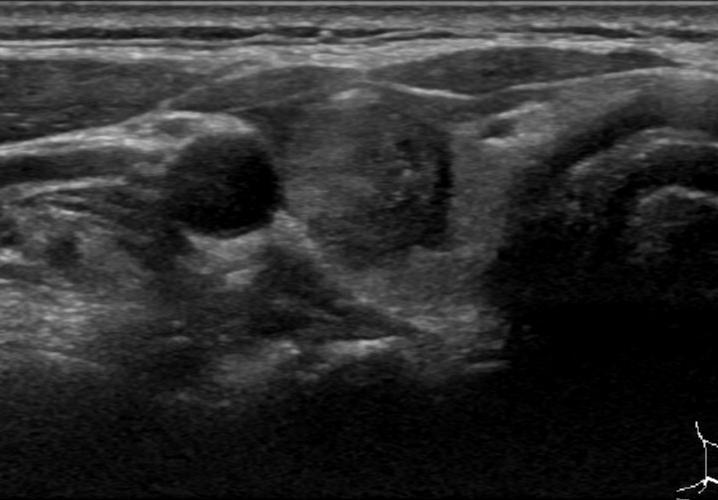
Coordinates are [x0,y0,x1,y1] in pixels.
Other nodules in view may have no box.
Ultrasound of the thyroid gland, two-dimensional grey-scale view.
Malignant nodule (biopsy-confirmed): [276,83,469,276]. It spans about a quarter of the image width.